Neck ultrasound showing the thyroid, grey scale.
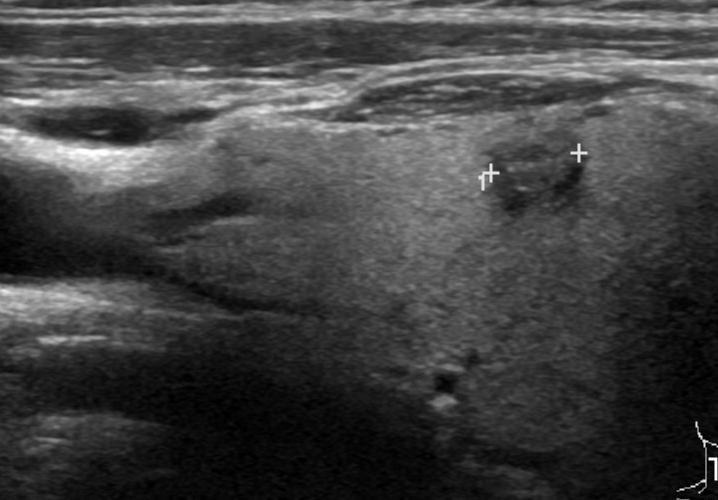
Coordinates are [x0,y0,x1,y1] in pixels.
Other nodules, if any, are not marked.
{"nodules": [{"box": [489,127,577,213]}], "biopsy": "benign"}